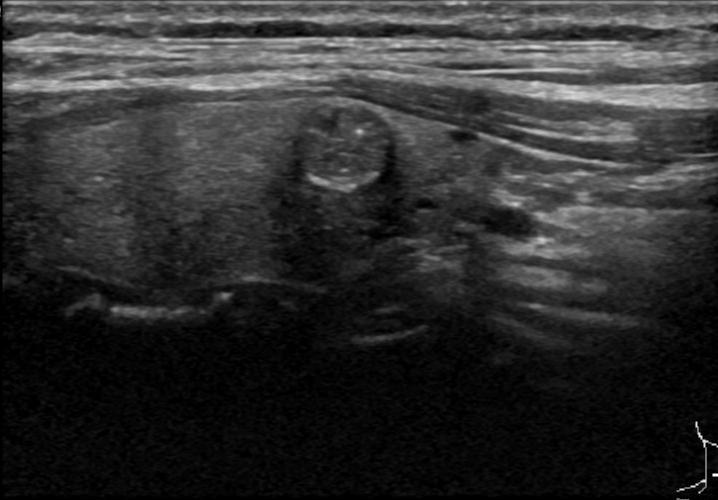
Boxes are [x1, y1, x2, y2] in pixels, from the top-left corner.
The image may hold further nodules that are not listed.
This is a B-mode ultrasound image of the thyroid gland.
{"nodules": [{"box": [287, 95, 404, 202]}], "biopsy": "malignant"}